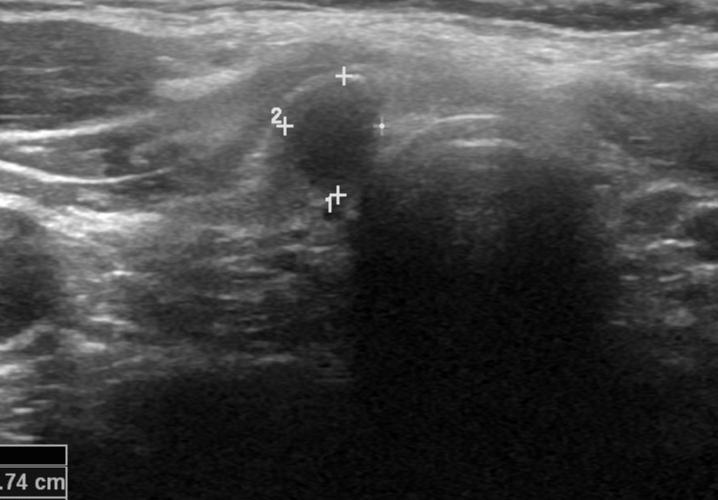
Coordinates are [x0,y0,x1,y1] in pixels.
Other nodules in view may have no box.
Neck ultrasound showing the thyroid, grey scale.
{"nodules": [{"box": [293,89,377,192]}], "biopsy": "malignant"}